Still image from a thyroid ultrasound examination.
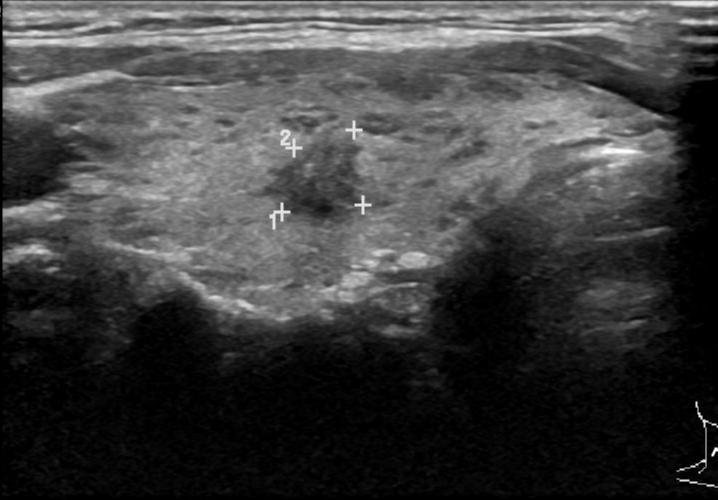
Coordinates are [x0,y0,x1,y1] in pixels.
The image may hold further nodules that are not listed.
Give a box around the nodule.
The nodule is at [272,125,370,227].
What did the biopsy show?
It was malignant on biopsy.